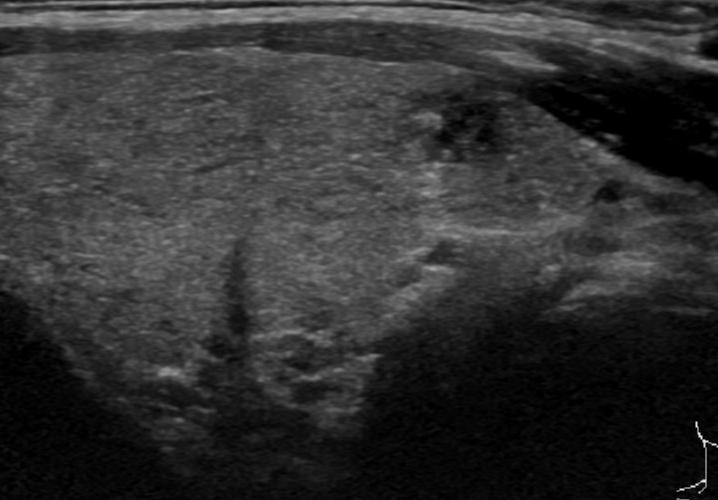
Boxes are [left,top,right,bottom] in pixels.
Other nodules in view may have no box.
B-mode ultrasound of the thyroid.
{"nodules": [{"box": [397,71,518,179]}], "biopsy": "malignant"}